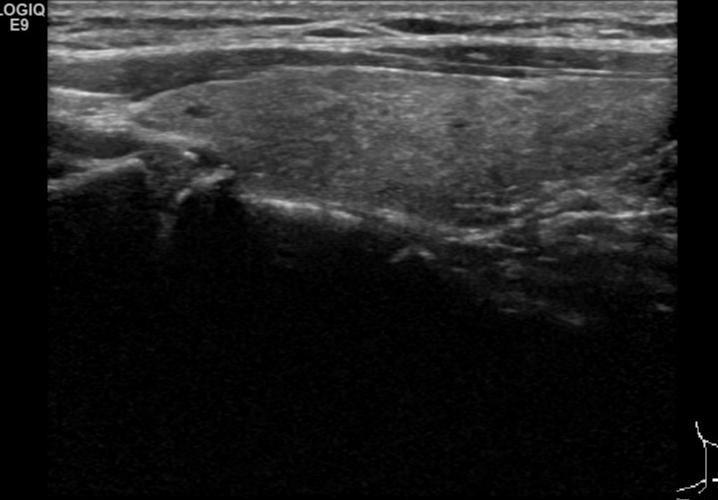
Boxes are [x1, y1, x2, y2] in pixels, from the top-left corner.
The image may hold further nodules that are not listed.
Neck ultrasound showing the thyroid, grey scale.
{"nodules": [{"box": [180, 94, 223, 125]}], "biopsy": "benign"}